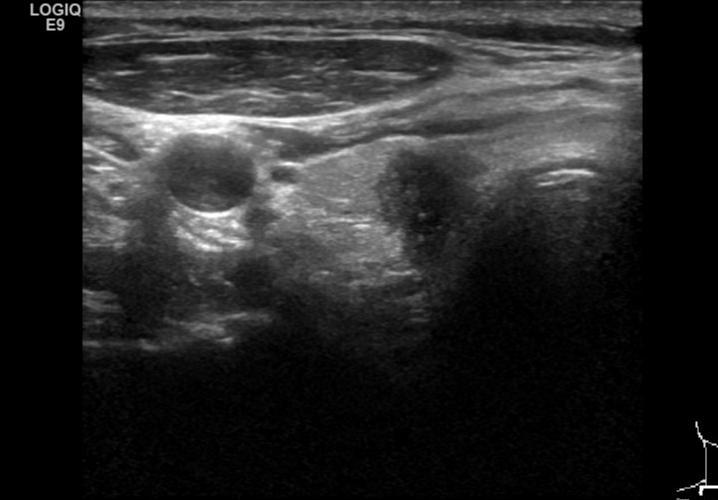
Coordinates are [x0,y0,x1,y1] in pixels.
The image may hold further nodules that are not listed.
Still image from a thyroid ultrasound examination.
{"nodules": [{"box": [370,134,497,267]}], "biopsy": "malignant"}